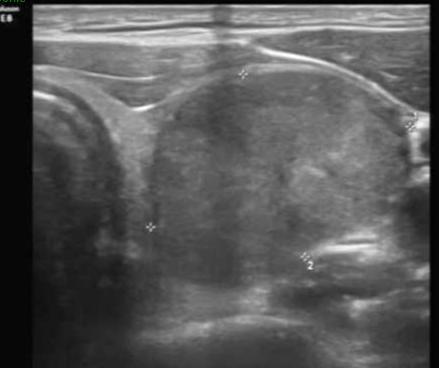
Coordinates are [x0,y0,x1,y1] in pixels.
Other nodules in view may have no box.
B-mode ultrasound of the thyroid.
{"nodules": [{"box": [138,56,416,281]}], "biopsy": "malignant"}